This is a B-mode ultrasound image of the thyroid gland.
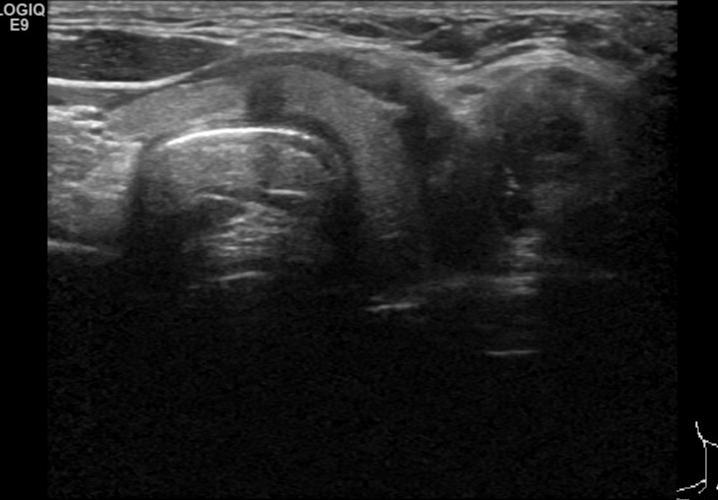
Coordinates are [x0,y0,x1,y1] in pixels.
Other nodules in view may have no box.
A thyroid nodule occupies [240,74,296,131]. Biopsy confirmed a malignant nodule.